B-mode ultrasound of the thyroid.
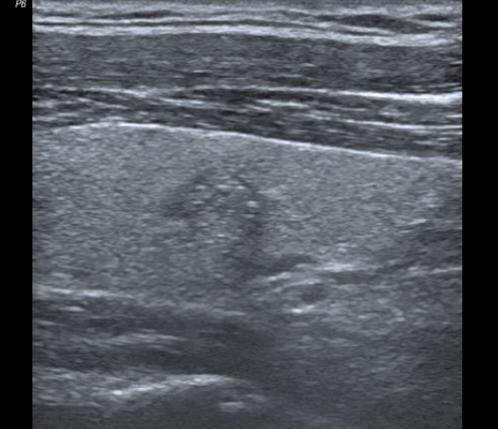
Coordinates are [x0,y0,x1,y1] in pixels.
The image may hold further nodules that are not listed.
{"nodules": [{"box": [158,159,266,251]}], "biopsy": "malignant"}